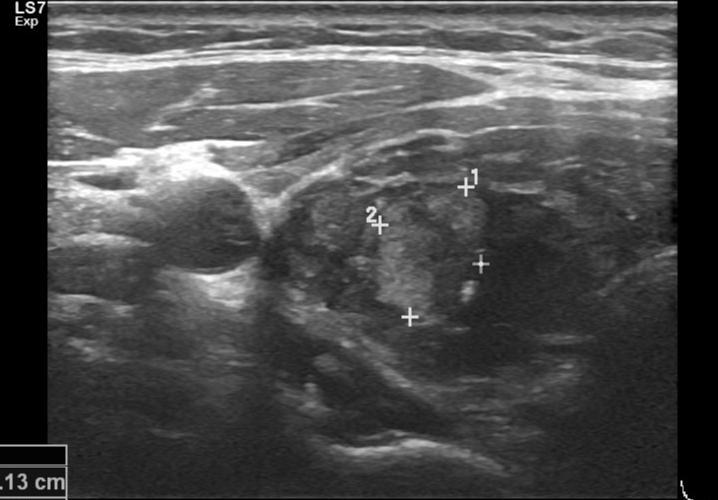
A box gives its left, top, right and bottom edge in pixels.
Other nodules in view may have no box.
Still image from a thyroid ultrasound examination.
A thyroid nodule occupies [369, 180, 478, 320]. It was benign on biopsy.